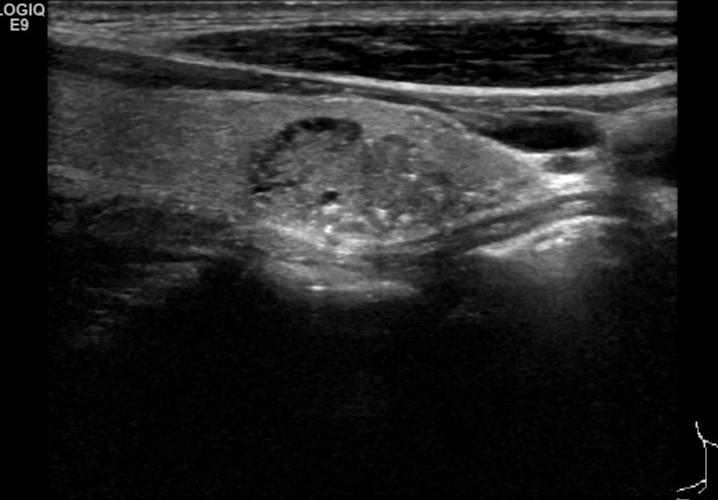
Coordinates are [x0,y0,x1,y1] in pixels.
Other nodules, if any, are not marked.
Thyroid sonogram, B-mode.
Thyroid nodule at [235,109,474,243]. It spans about a third of the image width. The biopsy-confirmed diagnosis is malignant.